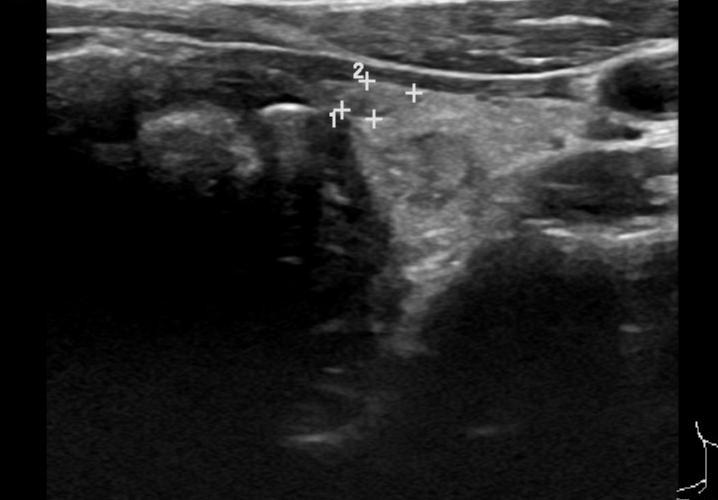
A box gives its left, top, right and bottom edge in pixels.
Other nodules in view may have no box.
B-mode thyroid ultrasound.
Findings: A thyroid nodule is seen at [337, 85, 404, 117].
Pathology: Benign nodule.